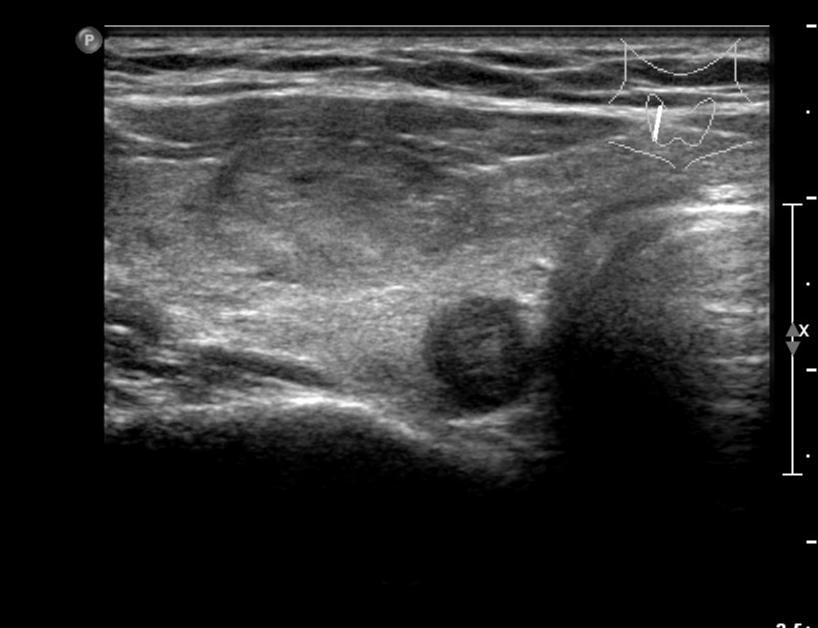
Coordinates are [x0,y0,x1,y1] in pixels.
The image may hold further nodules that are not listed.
Ultrasound of the thyroid gland, two-dimensional grey-scale view.
Thyroid nodule at [419,288,537,409]. It was malignant on biopsy.